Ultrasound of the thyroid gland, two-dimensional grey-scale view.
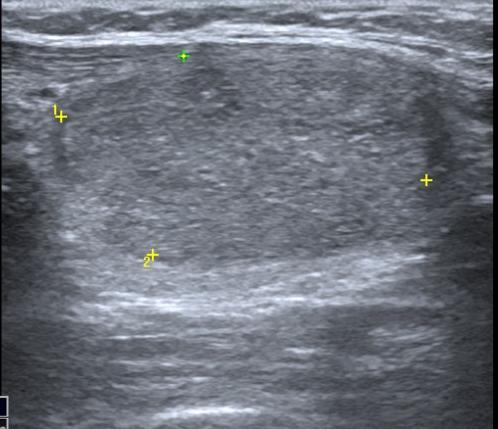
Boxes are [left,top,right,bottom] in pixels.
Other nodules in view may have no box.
A thyroid nodule occupies [52,47,463,269]. Its width is over three quarters of the image's. The biopsy-confirmed diagnosis is benign.